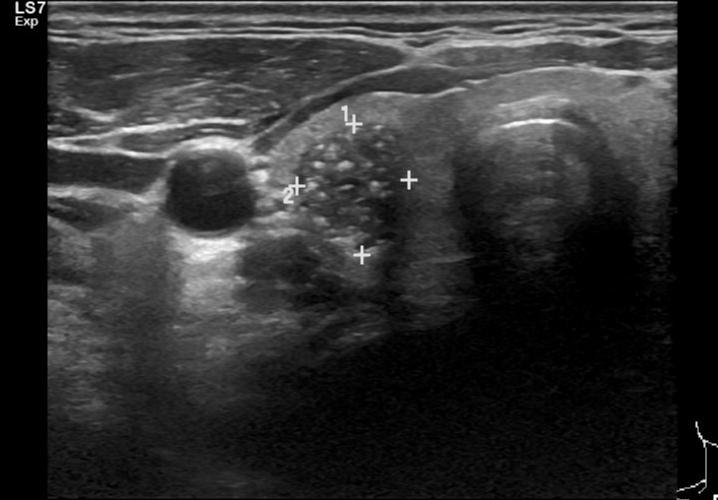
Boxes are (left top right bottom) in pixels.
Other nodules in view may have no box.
Grey-scale thyroid ultrasound image.
At (292 122 404 256) there is a thyroid nodule that proved malignant on biopsy.